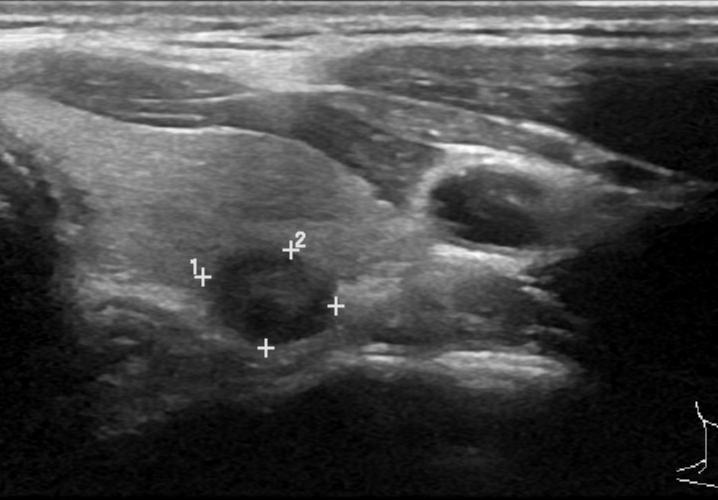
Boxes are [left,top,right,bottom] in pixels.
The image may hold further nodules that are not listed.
Still image from a thyroid ultrasound examination.
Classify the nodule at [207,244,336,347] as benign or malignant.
It was malignant on biopsy.